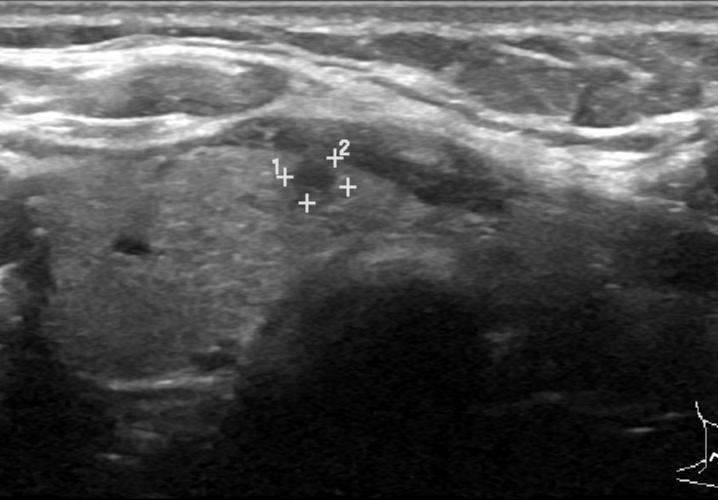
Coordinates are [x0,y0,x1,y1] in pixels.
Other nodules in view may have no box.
B-mode thyroid ultrasound.
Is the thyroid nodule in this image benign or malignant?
It was malignant on biopsy.
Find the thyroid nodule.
[287,150,338,206]